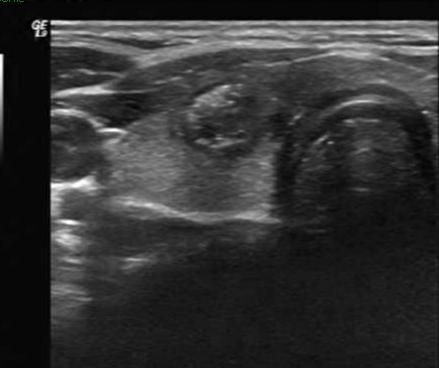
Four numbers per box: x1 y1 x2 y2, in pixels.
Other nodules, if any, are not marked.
B-mode ultrasound of the thyroid.
Finding: A thyroid nodule is seen at (165 74 269 177).
Outcome: Malignant nodule.